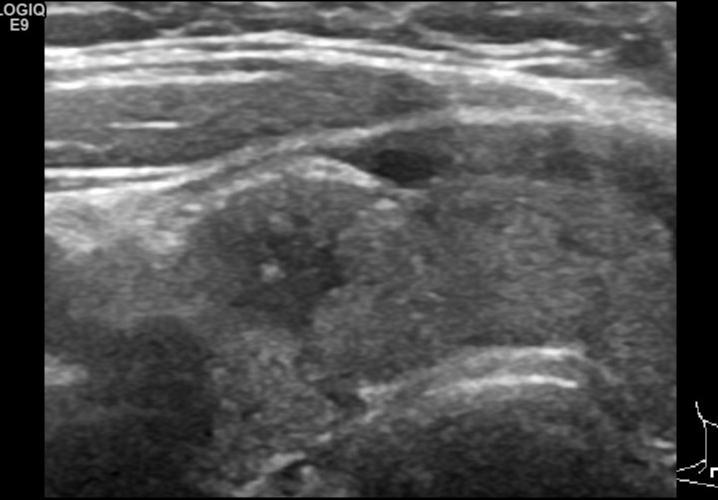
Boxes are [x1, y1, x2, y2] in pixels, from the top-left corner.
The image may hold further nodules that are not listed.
Neck ultrasound showing the thyroid, grey scale.
Thyroid nodule at [227, 209, 357, 339]. Malignant on biopsy.